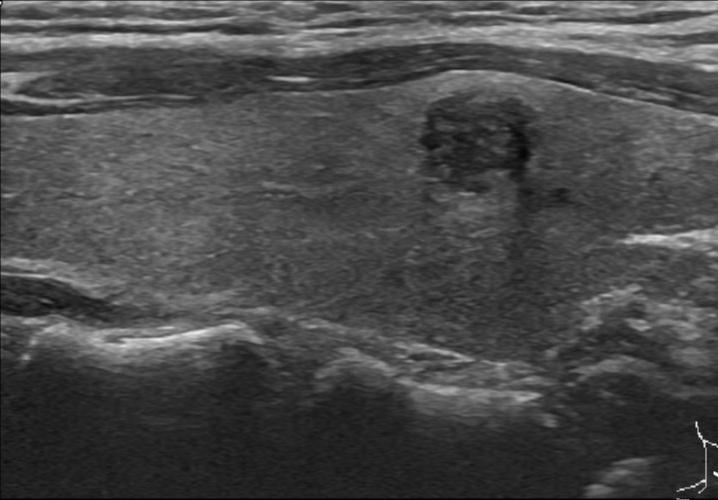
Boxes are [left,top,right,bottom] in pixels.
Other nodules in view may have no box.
Thyroid sonogram, B-mode.
A thyroid nodule occupies [409,83,546,196]. Biopsy showed it to be malignant.